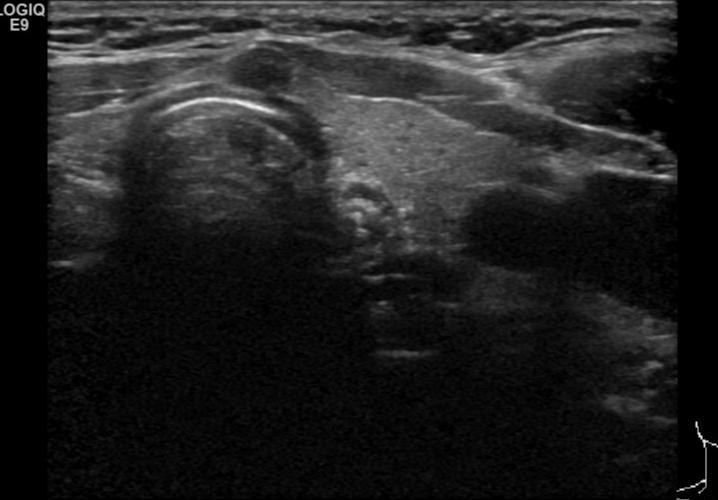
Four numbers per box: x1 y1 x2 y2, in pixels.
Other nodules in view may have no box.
Thyroid sonogram, B-mode.
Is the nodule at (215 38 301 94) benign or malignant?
Biopsy showed a malignant nodule.